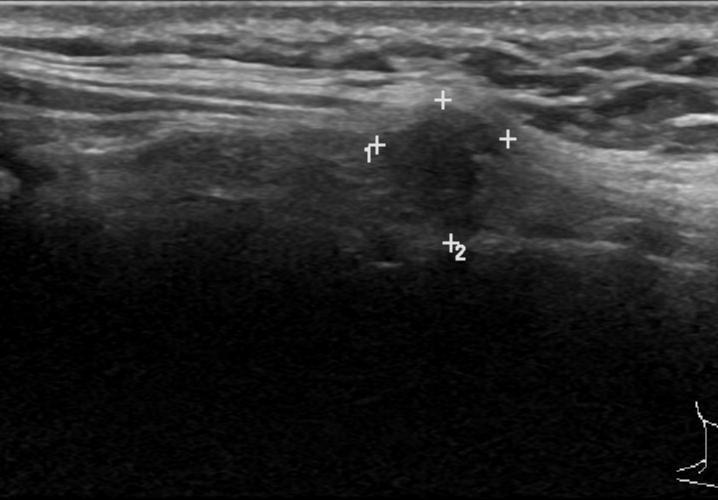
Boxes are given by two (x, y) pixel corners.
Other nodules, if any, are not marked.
Still image from a thyroid ultrasound examination.
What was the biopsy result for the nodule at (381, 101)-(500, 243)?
It was malignant on biopsy.